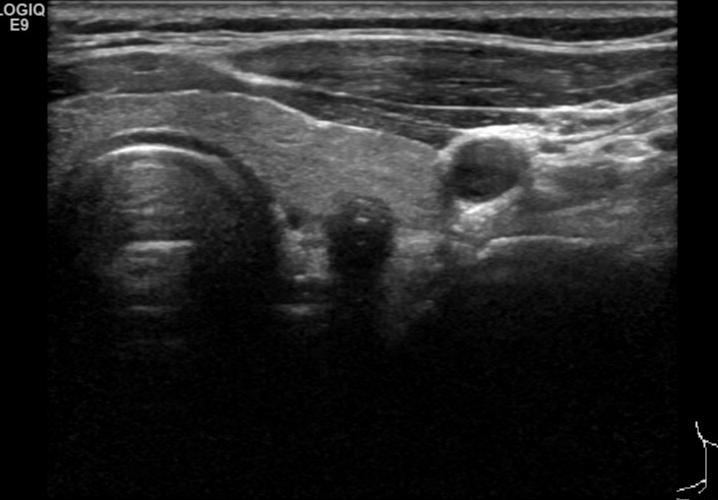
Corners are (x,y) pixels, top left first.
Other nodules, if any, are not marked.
B-mode ultrasound of the thyroid.
Nodule: (319,191) to (406,298)
Biopsy result: malignant